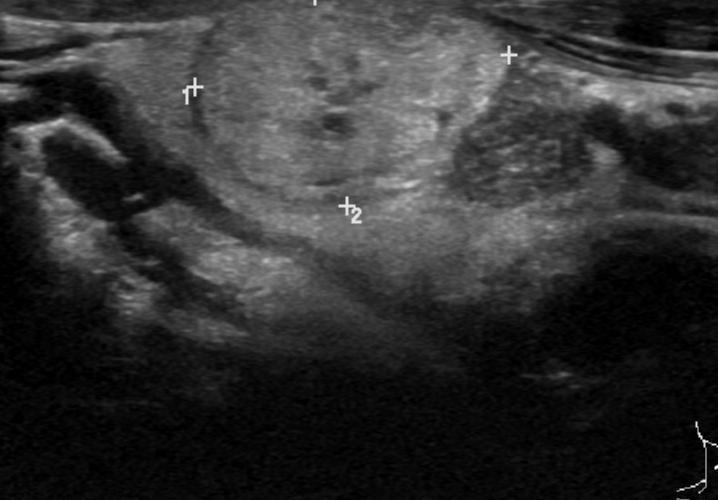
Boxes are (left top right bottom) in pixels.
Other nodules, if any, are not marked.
Neck ultrasound showing the thyroid, grey scale.
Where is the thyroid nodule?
At (193 1 515 206).
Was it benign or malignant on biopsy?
Biopsy showed a malignant nodule.